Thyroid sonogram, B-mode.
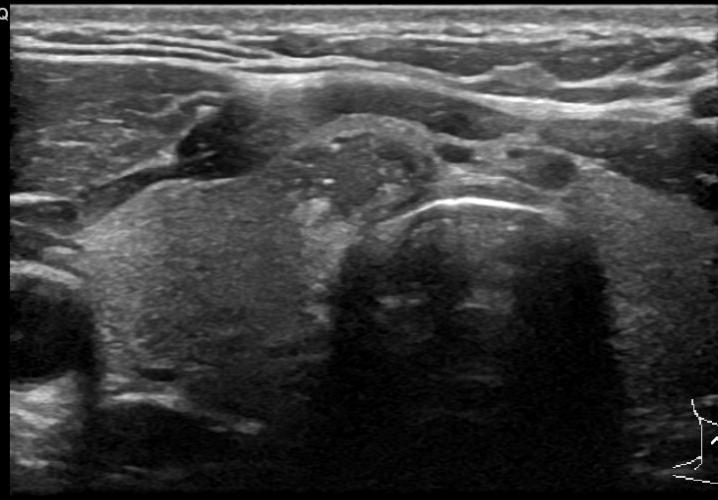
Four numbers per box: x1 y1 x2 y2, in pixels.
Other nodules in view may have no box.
Malignant nodule (biopsy-confirmed): (272 122 457 243).